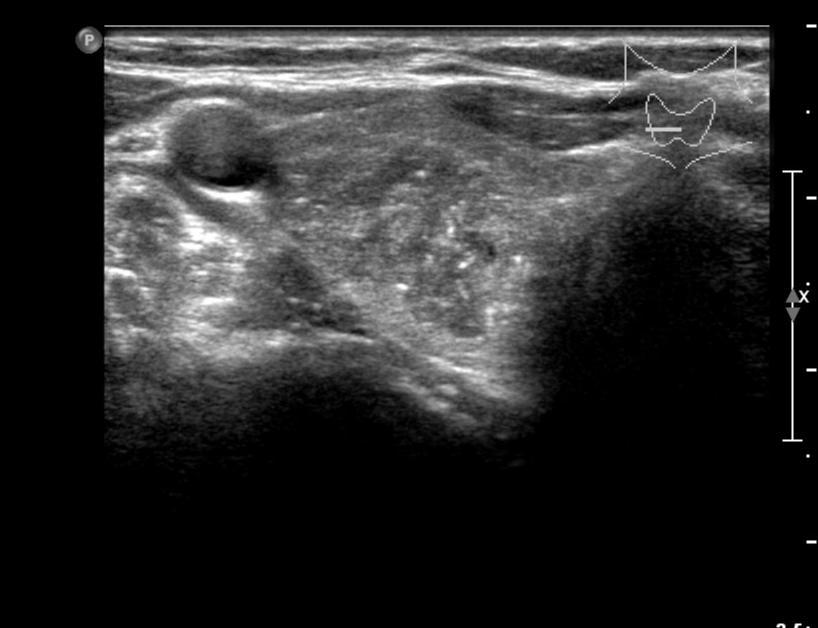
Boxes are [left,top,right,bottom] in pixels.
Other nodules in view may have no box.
This is a B-mode ultrasound image of the thyroid gland.
At [311,139,519,347] there is a thyroid nodule that proved malignant on biopsy.